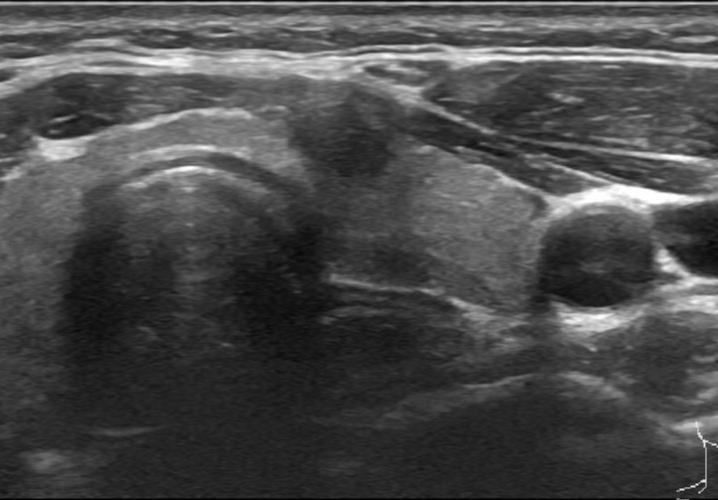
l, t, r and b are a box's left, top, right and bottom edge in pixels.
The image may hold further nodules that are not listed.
This is a B-mode ultrasound image of the thyroid gland.
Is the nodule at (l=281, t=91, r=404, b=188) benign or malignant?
Malignant.